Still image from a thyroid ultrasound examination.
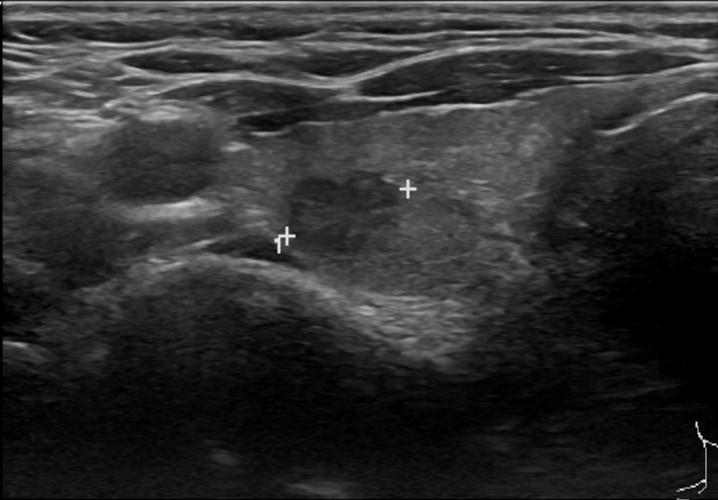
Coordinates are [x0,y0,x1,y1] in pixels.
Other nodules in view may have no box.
Finding: A thyroid nodule occupies [285,162,401,263].
Outcome: Malignant nodule.